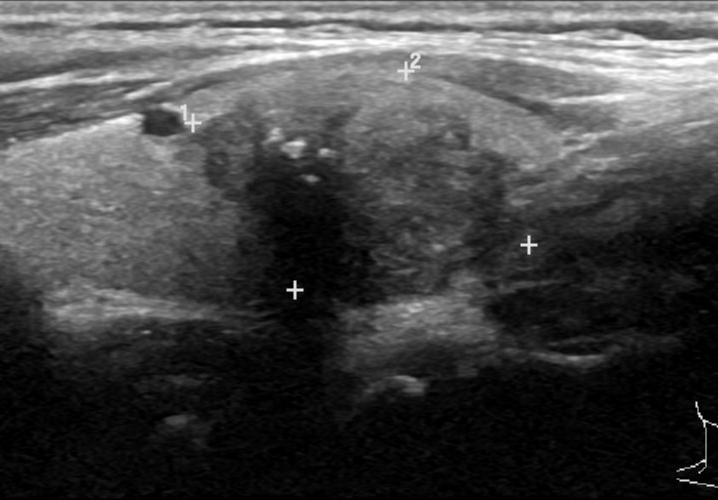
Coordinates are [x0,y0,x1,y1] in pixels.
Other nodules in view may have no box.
Grey-scale thyroid ultrasound image.
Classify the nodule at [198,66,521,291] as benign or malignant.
Malignant on biopsy.